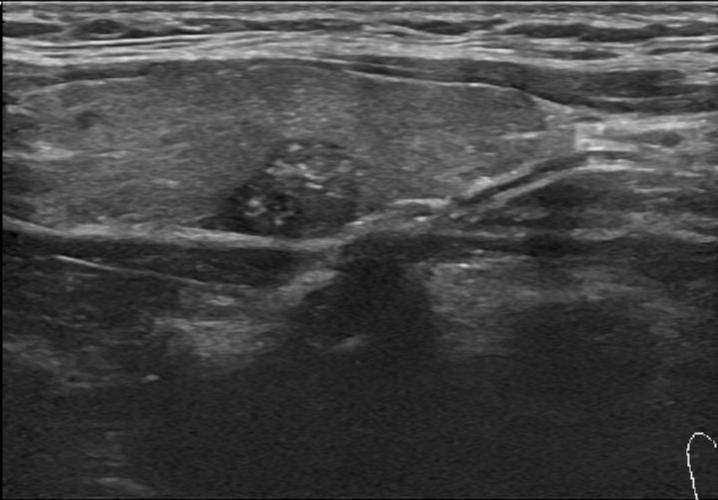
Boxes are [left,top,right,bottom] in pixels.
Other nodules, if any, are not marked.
Grey-scale thyroid ultrasound image.
{"nodules": [{"box": [221,125,373,242]}], "biopsy": "malignant"}